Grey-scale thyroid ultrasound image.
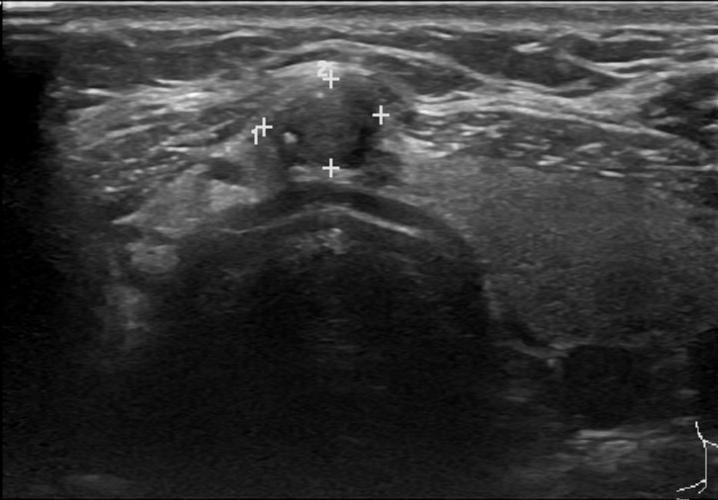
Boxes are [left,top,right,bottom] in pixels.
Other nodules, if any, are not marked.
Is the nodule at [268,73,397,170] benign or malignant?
Malignant on biopsy.